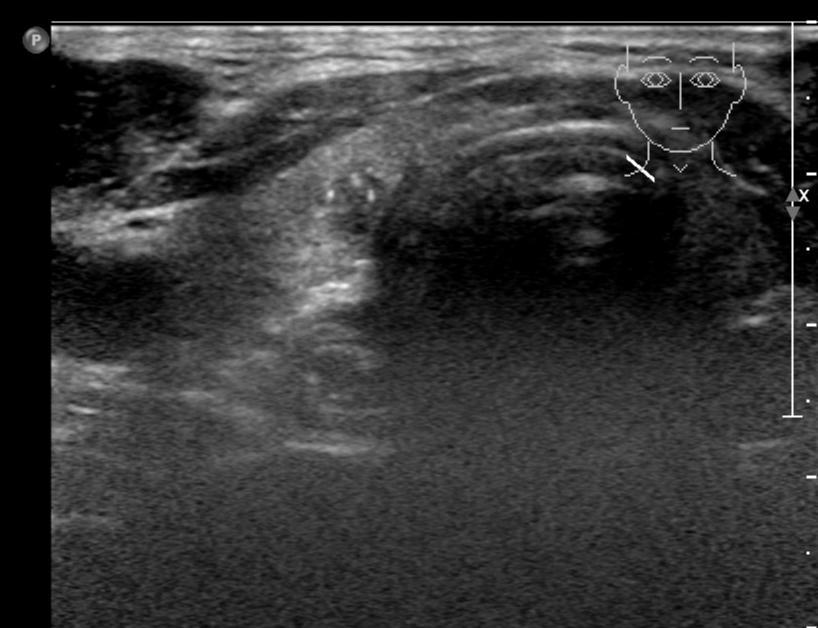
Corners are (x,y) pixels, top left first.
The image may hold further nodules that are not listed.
B-mode ultrasound of the thyroid.
Ultrasound: There is a thyroid nodule at (319,152) to (395,242).
Biopsy: Malignant nodule.